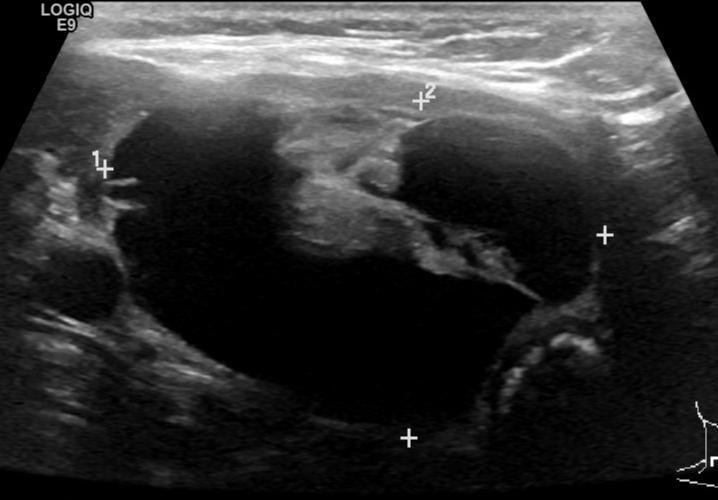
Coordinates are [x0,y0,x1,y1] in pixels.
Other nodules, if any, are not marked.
This is a B-mode ultrasound image of the thyroid gland.
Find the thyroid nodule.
At [115,77,601,437].
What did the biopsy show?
Benign.